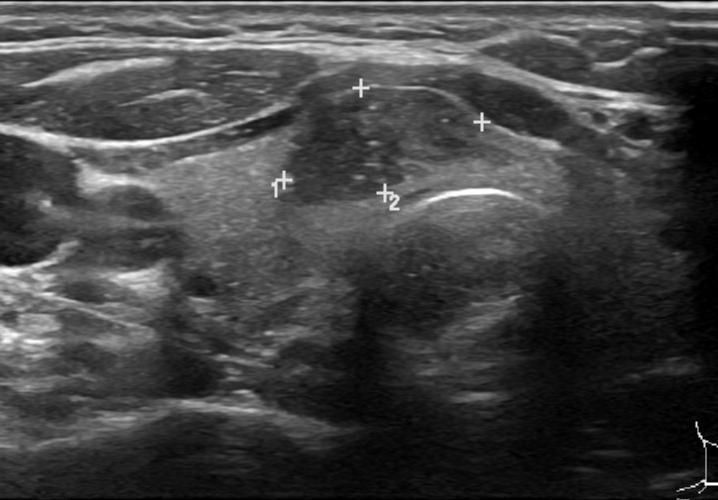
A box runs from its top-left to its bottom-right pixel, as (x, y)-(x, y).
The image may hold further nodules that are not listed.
Ultrasound of the thyroid gland, two-dimensional grey-scale view.
Ultrasound: A thyroid nodule is seen at (284, 86)-(480, 206). It spans about a quarter of the image width.
Biopsy: Malignant.